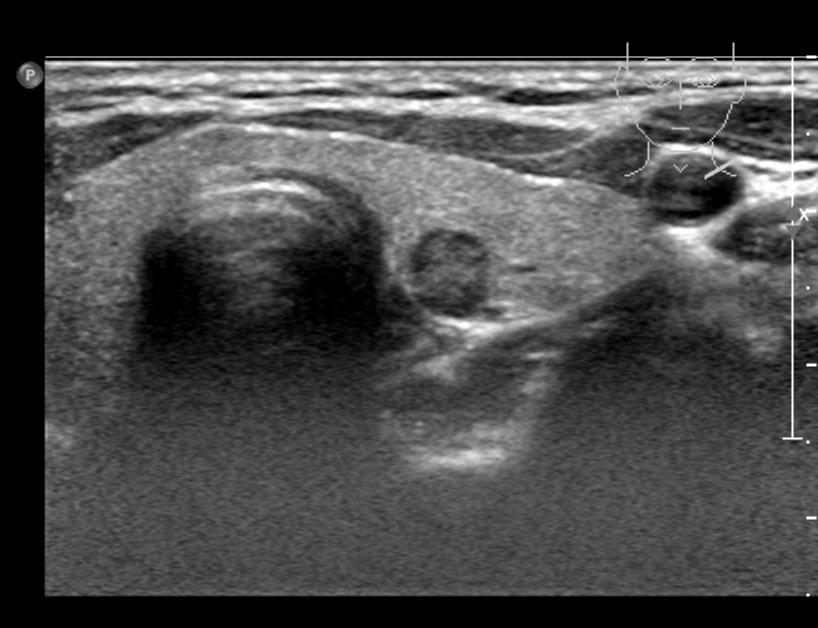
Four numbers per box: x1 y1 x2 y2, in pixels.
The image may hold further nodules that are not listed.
Neck ultrasound showing the thyroid, grey scale.
A nodule lies at (399 211 496 325). It spans about an eighth of the image width. The biopsy-confirmed diagnosis is malignant.